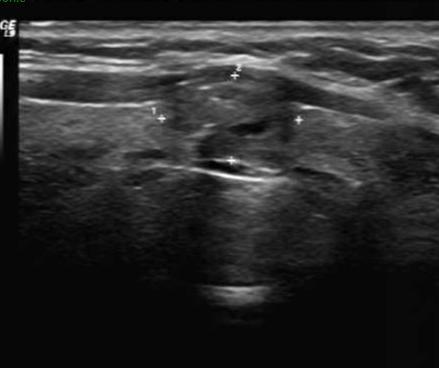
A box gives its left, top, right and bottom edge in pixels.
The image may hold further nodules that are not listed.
B-mode thyroid ultrasound.
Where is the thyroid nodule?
The nodule is at [162, 68, 300, 157].
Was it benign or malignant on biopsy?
Malignant on biopsy.